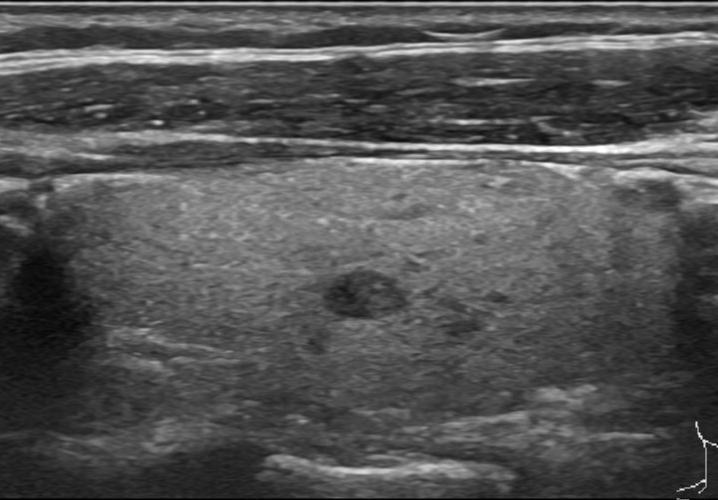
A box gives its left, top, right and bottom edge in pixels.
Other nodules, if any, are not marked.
This is a B-mode ultrasound image of the thyroid gland.
{"nodules": [{"box": [321, 262, 418, 330]}], "biopsy": "benign"}